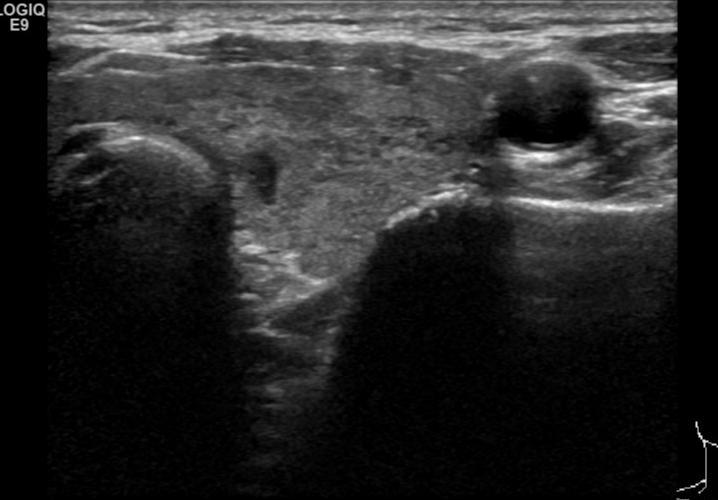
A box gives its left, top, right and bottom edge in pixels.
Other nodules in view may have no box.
This is a B-mode ultrasound image of the thyroid gland.
Location: [232, 137, 288, 210]
Pathology: malignant